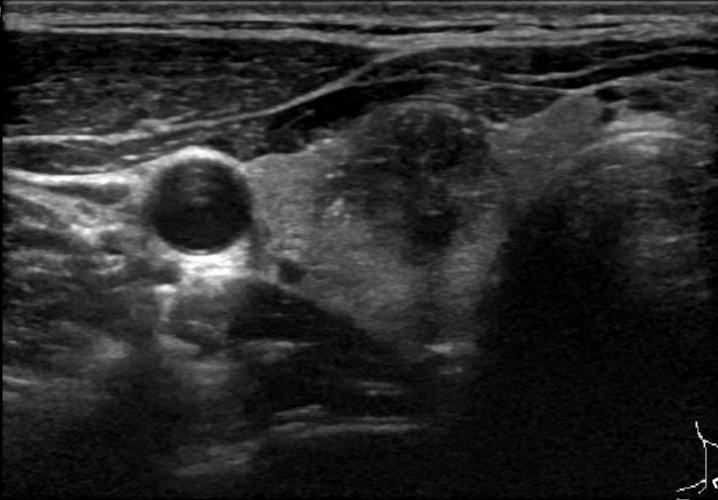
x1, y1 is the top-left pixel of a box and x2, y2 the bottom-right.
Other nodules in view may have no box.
B-mode ultrasound of the thyroid.
A malignant thyroid nodule, confirmed by biopsy, at (x1=321 y1=99 x2=509 y2=287).